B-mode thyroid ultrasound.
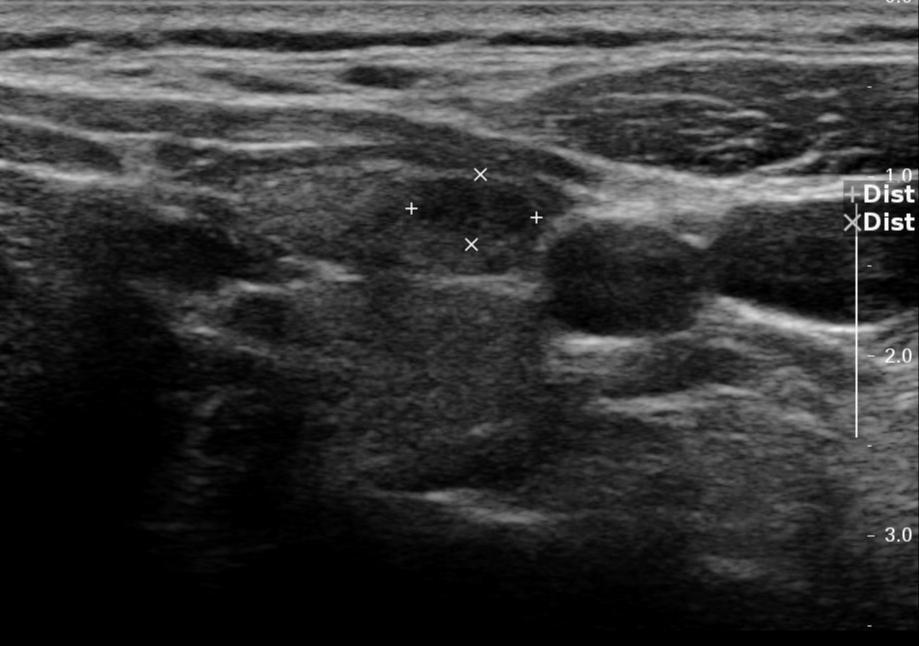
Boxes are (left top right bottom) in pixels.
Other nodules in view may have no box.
A thyroid nodule is seen at (406 173 548 243). It spans about a sixth of the image width. It was benign on biopsy.